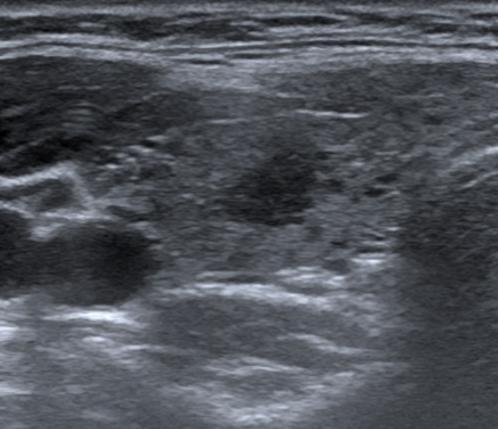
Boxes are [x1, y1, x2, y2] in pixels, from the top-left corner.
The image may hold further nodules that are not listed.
Still image from a thyroid ultrasound examination.
Location: [220, 145, 325, 232]
Pathology: malignant